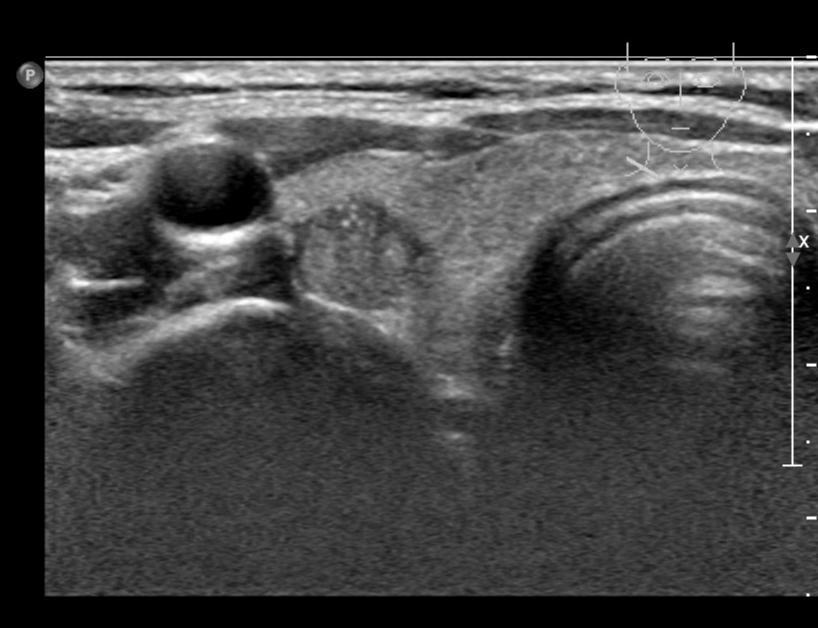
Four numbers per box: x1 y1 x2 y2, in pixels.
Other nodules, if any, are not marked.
Thyroid sonogram, B-mode.
A malignant thyroid nodule, confirmed by biopsy, at (282 188 428 309).